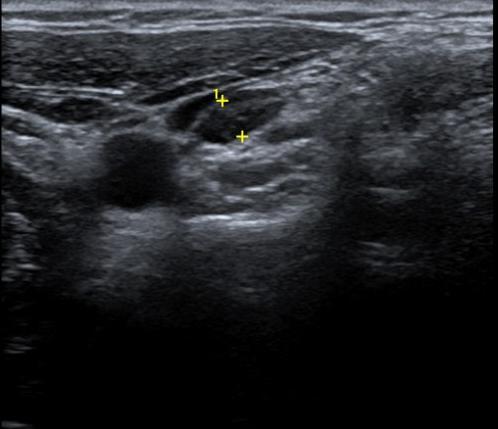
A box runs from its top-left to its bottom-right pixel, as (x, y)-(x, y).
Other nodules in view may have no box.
Neck ultrasound showing the thyroid, grey scale.
FINDINGS
A nodule lies at (199, 92)-(293, 142). Its width is about a fifth of the image's.
BIOPSY
Benign nodule.